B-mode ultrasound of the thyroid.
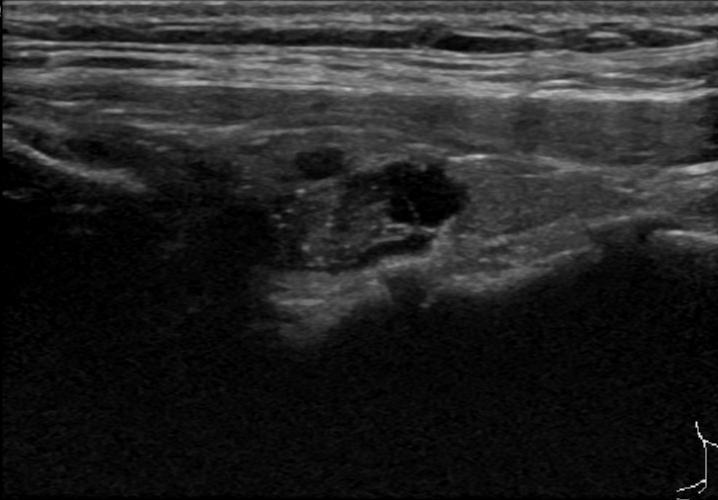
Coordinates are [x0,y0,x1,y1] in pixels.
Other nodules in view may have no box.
A nodule lies at [250,139,480,286]. It was malignant on biopsy.